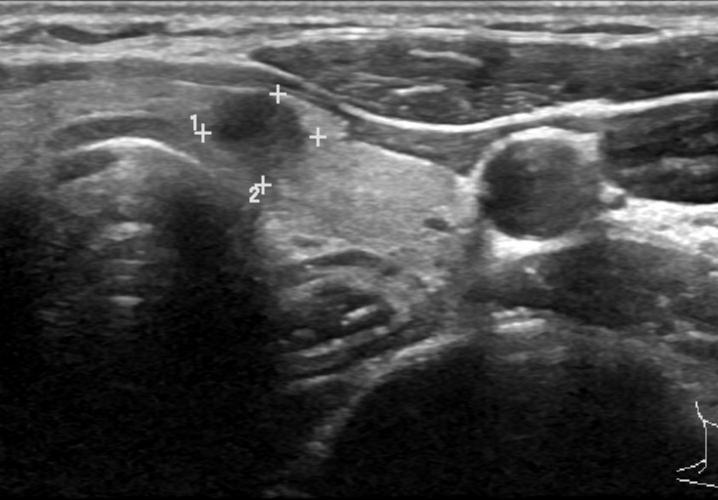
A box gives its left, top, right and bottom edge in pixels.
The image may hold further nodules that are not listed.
This is a B-mode ultrasound image of the thyroid gland.
FINDINGS
Thyroid nodule at [205, 87, 311, 178].
BIOPSY
Malignant nodule.